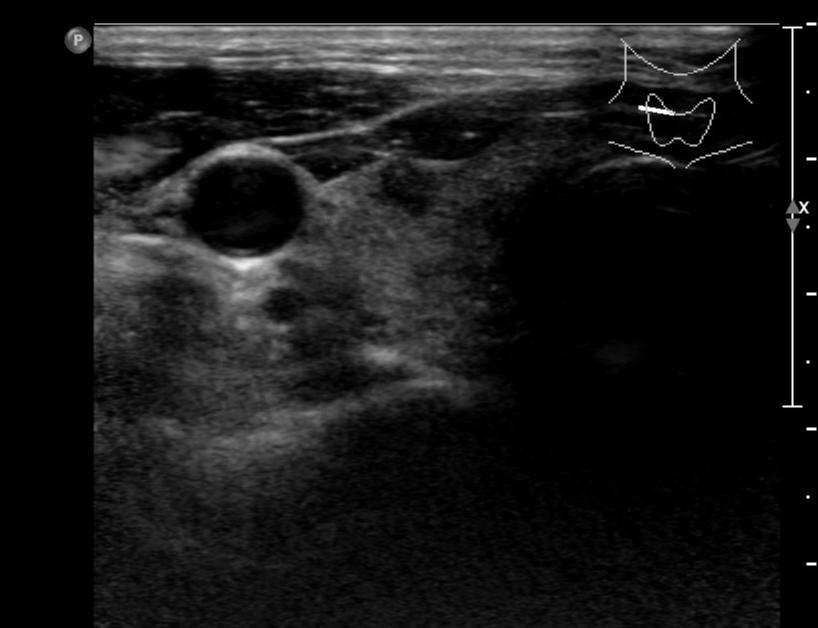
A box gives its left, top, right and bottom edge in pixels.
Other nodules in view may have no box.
Grey-scale thyroid ultrasound image.
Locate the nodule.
[370, 152, 445, 213]
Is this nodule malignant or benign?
Biopsy showed a malignant nodule.